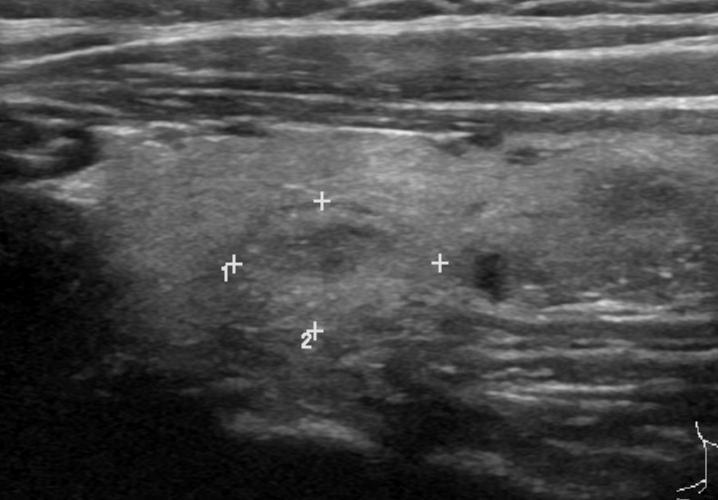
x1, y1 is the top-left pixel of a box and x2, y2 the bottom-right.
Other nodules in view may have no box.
Grey-scale thyroid ultrasound image.
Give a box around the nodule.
(x1=235 y1=199 x2=437 y2=320)
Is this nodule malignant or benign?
Biopsy showed a benign nodule.